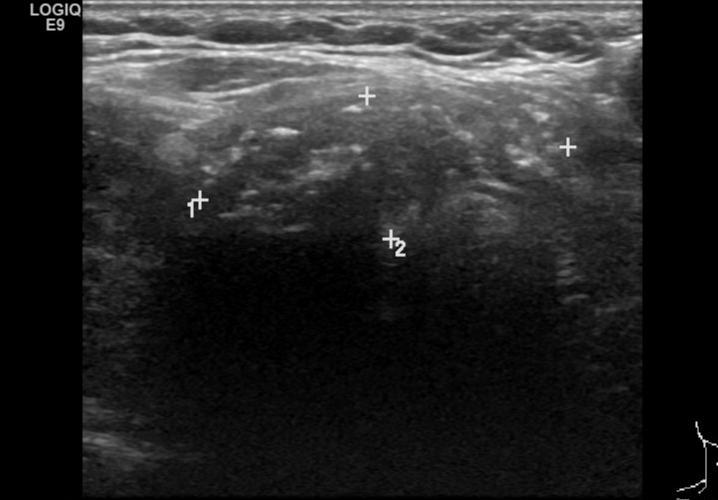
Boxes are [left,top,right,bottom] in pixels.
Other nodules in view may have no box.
Neck ultrasound showing the thyroid, grey scale.
Findings: Thyroid nodule at [204,98,559,232]. Its width is about half of the image's.
Pathology: Malignant nodule.